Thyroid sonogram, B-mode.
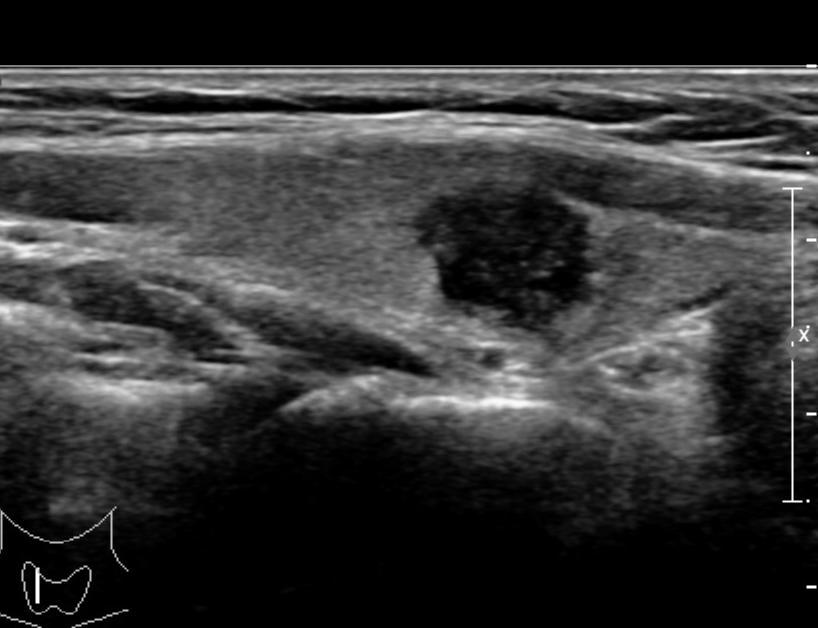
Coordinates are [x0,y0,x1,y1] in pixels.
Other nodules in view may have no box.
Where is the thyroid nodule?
The nodule is at [405,164,610,343].
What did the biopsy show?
Malignant.